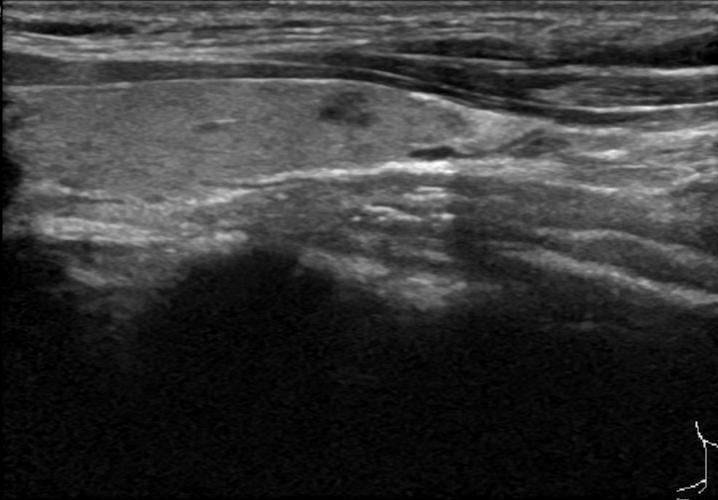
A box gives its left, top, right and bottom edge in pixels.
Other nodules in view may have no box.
Ultrasound of the thyroid gland, two-dimensional grey-scale view.
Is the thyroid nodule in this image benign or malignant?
Benign.
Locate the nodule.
At [311, 79, 394, 140].